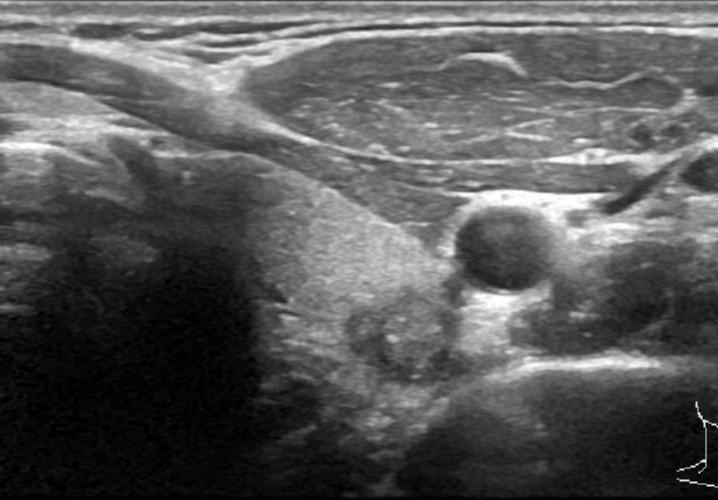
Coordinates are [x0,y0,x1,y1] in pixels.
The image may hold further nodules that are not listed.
Neck ultrasound showing the thyroid, grey scale.
A thyroid nodule is seen at [338,282,466,387]. It spans about a sixth of the image width. Biopsy result: malignant.